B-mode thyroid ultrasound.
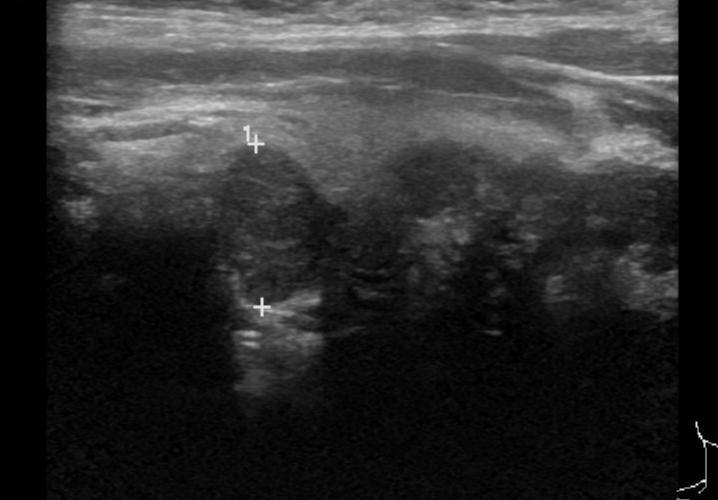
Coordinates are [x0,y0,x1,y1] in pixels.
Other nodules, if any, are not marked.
{"nodules": [{"box": [205,140,346,306]}], "biopsy": "malignant"}